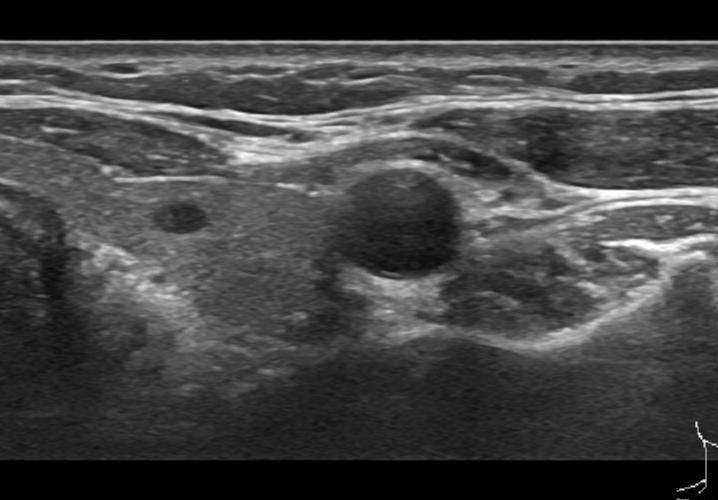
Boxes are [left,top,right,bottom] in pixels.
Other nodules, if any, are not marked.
Still image from a thyroid ultrasound examination.
Benign nodule (biopsy-confirmed): [142,189,215,234].